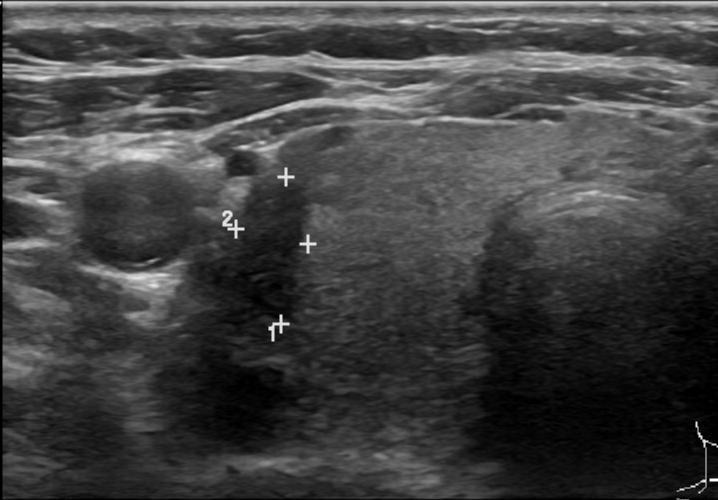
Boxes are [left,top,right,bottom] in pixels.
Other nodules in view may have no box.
Neck ultrasound showing the thyroid, grey scale.
{"nodules": [{"box": [231,172,308,325]}], "biopsy": "malignant"}